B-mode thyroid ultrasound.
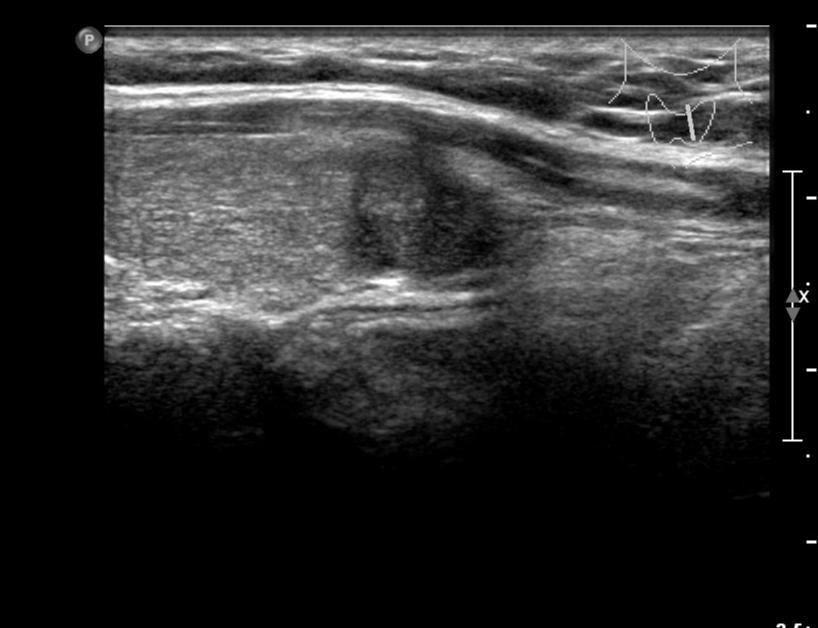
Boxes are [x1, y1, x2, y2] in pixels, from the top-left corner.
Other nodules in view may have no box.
The nodule is at [340, 142, 506, 284]. Biopsy showed it to be malignant.